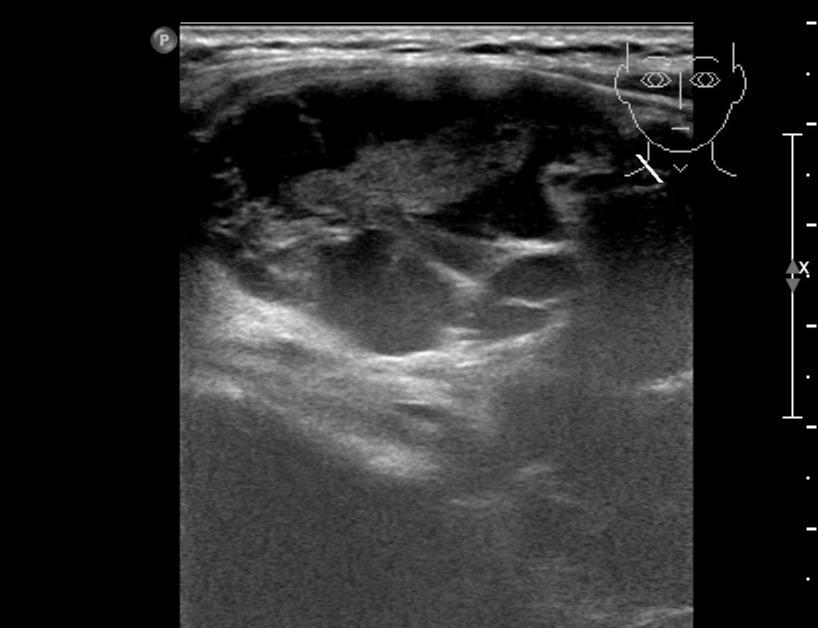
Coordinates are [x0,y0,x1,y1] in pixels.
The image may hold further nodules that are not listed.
Ultrasound of the thyroid gland, two-dimensional grey-scale view.
Ultrasound: A thyroid nodule is seen at [194,70,578,366].
Biopsy: Benign.